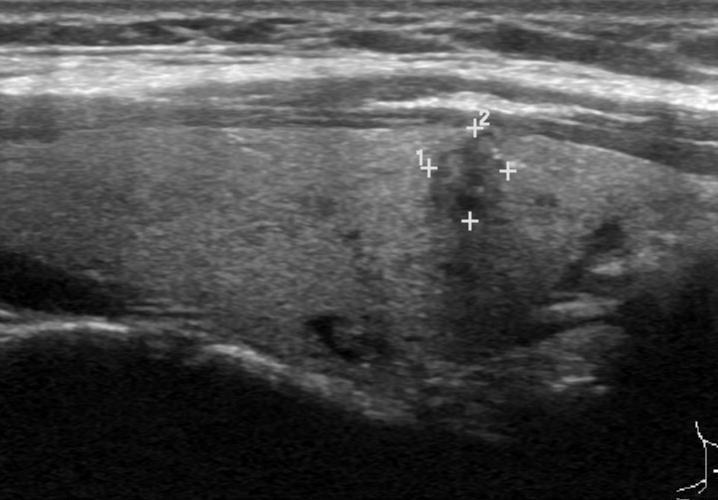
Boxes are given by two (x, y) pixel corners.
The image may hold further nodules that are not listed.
Ultrasound of the thyroid gland, two-dimensional grey-scale view.
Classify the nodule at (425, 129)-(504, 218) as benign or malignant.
Malignant.